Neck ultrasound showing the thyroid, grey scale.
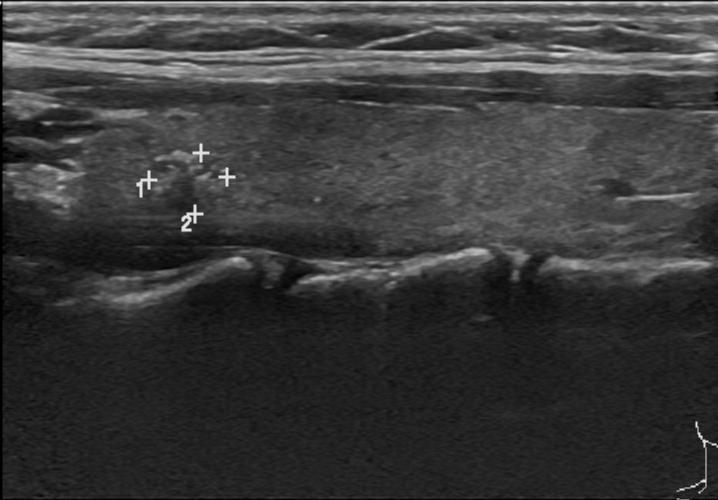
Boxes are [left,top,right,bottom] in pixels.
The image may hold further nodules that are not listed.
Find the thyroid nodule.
The nodule is at [143,148,229,214].
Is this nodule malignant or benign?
It was malignant on biopsy.